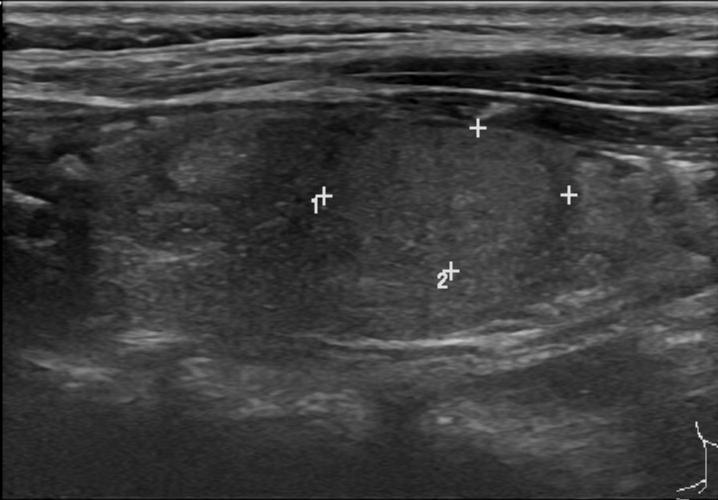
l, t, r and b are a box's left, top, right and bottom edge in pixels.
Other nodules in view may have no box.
B-mode thyroid ultrasound.
Ultrasound: A nodule lies at (l=323, t=118, r=575, b=277).
Biopsy: Benign.